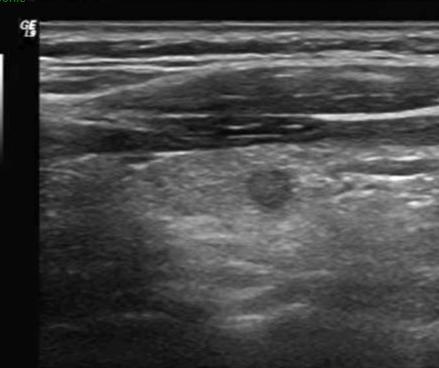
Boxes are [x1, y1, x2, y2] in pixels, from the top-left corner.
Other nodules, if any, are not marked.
Thyroid sonogram, B-mode.
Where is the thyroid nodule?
At [238, 162, 298, 216].
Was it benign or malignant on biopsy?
It was malignant on biopsy.